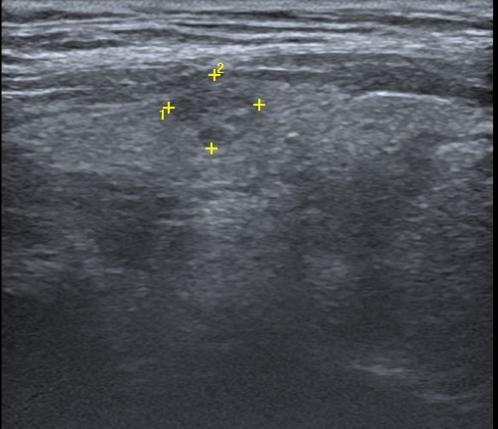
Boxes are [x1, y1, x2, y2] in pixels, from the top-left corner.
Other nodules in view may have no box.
Thyroid sonogram, B-mode.
{"nodules": [{"box": [171, 77, 253, 147]}], "biopsy": "benign"}